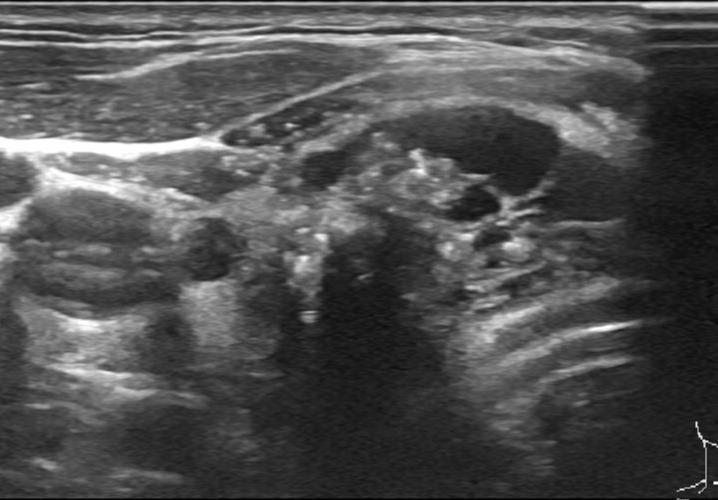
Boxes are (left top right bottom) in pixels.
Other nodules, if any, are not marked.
Neck ultrasound showing the thyroid, grey scale.
A thyroid nodule occupies (253 95 627 355). Its width is about half of the image's. Biopsy result: malignant.